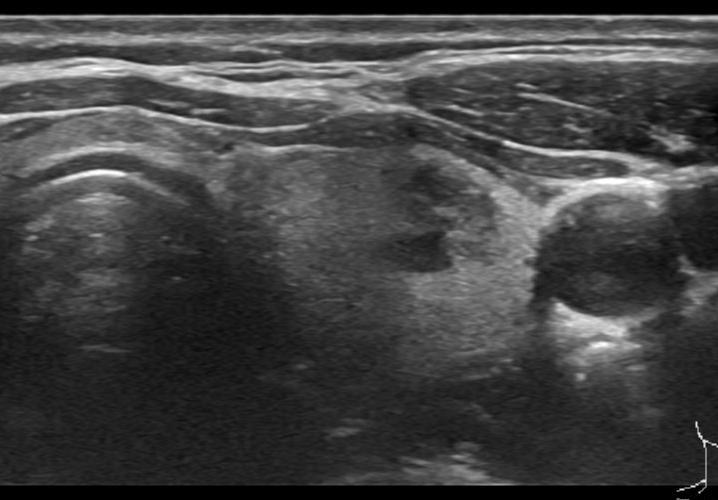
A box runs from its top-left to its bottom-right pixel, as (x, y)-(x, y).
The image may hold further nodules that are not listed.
B-mode thyroid ultrasound.
A nodule lies at (373, 148)-(489, 236). It spans about a sixth of the image width. The biopsy-confirmed diagnosis is malignant.